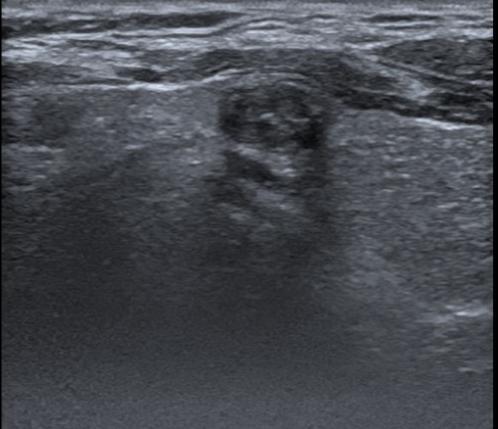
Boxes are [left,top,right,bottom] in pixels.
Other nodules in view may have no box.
This is a B-mode ultrasound image of the thyroid gland.
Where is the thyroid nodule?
[212,72,341,156]
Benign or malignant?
It was malignant on biopsy.